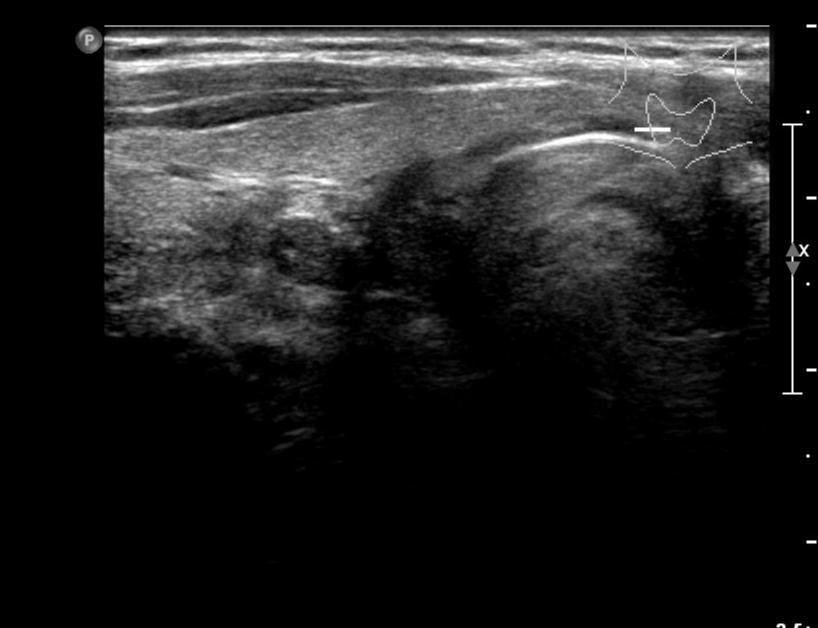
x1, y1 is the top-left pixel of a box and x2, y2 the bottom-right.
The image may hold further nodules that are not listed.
Ultrasound of the thyroid gland, two-dimensional grey-scale view.
Finding: A nodule lies at (x1=244 y1=171 x2=338 y2=279). It spans about an eighth of the image width.
Outcome: Malignant.